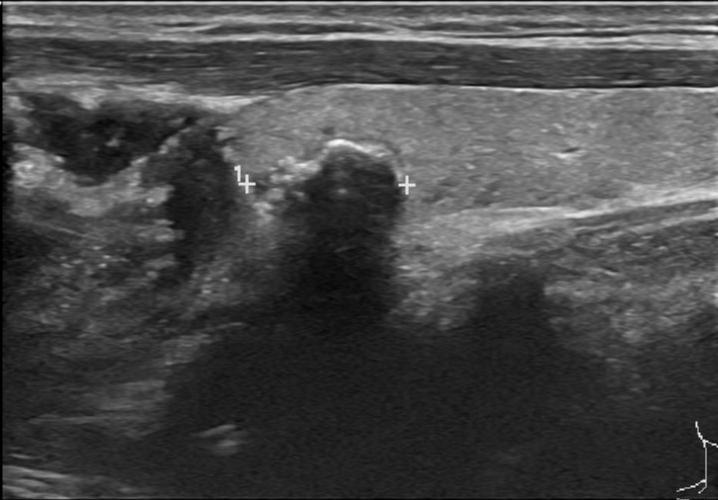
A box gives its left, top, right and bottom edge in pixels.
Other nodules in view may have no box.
Grey-scale thyroid ultrasound image.
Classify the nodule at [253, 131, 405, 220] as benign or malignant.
Malignant.